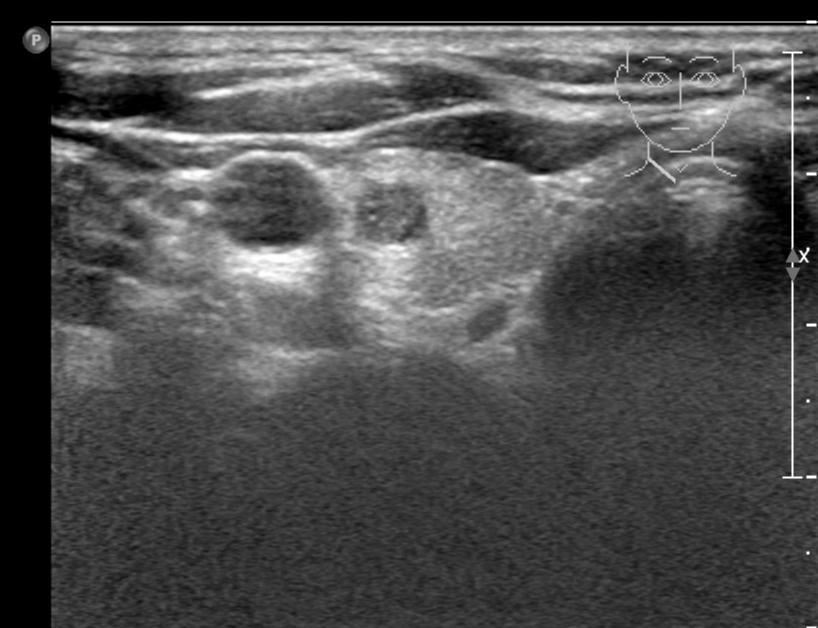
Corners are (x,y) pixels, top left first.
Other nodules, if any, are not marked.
Neck ultrasound showing the thyroid, grey scale.
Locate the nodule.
The nodule is at (348,170) to (434,255).
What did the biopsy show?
Biopsy showed a malignant nodule.